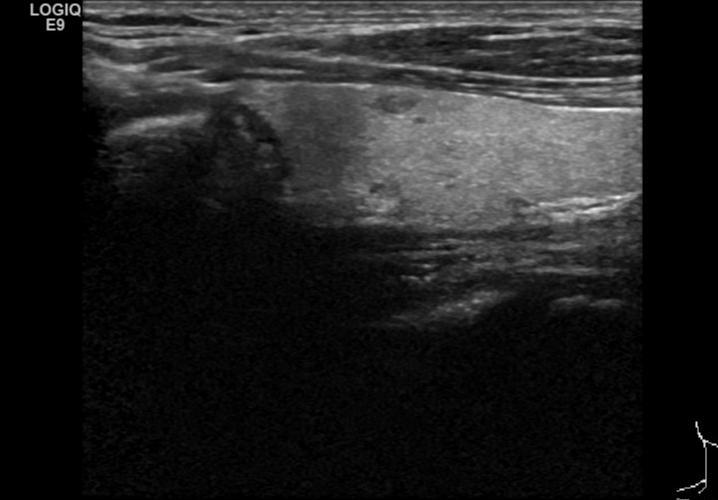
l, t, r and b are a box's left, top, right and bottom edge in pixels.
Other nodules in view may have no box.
Still image from a thyroid ultrasound examination.
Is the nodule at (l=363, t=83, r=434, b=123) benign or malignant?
Benign on biopsy.